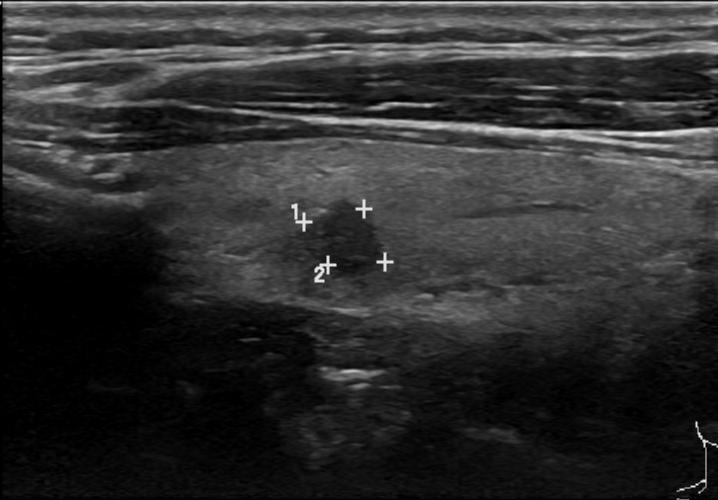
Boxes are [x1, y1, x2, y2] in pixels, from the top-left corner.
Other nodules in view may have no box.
Still image from a thyroid ultrasound examination.
A thyroid nodule occupies [302, 197, 383, 274]. Its width is about an eighth of the image's. Biopsy showed it to be malignant.